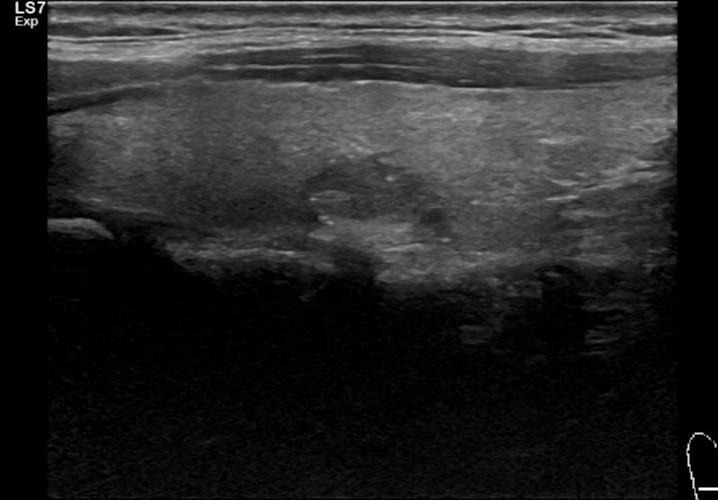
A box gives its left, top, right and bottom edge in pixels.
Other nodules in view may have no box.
B-mode thyroid ultrasound.
Pathology: malignant
Location: [292, 146, 429, 239]